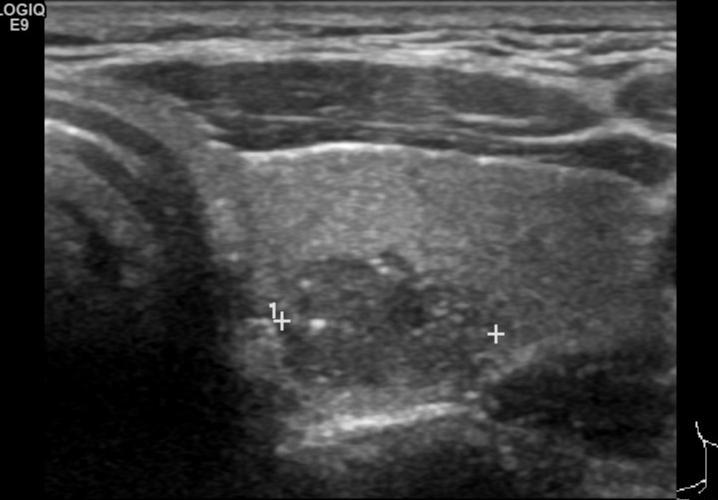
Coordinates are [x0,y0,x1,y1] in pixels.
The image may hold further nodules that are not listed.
Thyroid sonogram, B-mode.
{"nodules": [{"box": [285,250,497,404]}], "biopsy": "malignant"}